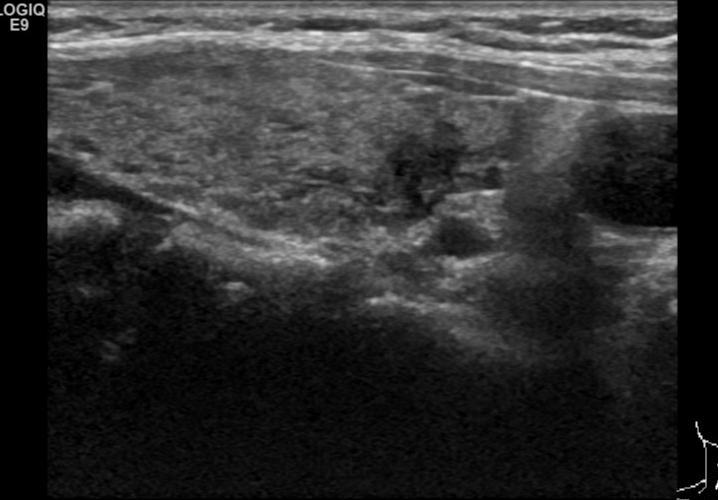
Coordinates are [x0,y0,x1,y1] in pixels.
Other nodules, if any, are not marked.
Thyroid sonogram, B-mode.
Pathology: malignant
Location: [373,113,480,230]